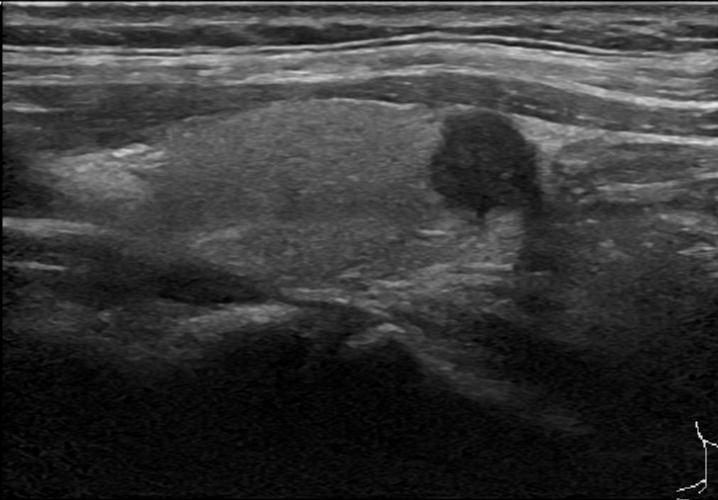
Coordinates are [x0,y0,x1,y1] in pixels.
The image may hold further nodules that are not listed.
Thyroid sonogram, B-mode.
FINDINGS
A thyroid nodule is seen at [421,107,555,227].
BIOPSY
Malignant nodule.